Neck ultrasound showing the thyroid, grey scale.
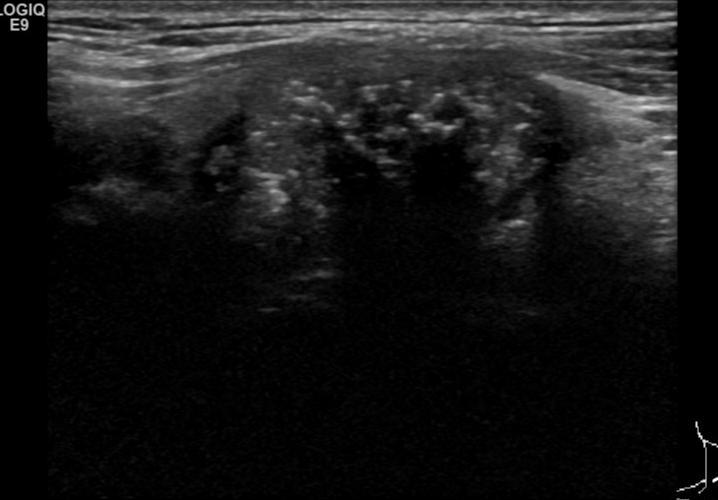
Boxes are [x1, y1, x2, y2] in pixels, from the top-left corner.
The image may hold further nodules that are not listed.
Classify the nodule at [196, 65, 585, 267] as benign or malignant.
Malignant on biopsy.